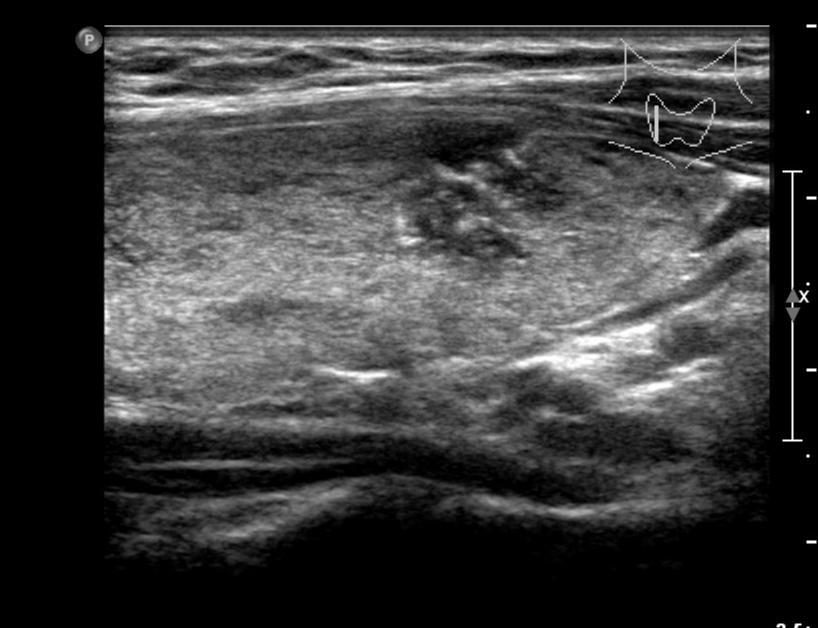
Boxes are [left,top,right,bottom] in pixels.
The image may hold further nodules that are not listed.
Still image from a thyroid ultrasound examination.
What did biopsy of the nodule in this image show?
Biopsy showed a malignant nodule.
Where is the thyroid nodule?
The nodule is at [377,116,573,264].